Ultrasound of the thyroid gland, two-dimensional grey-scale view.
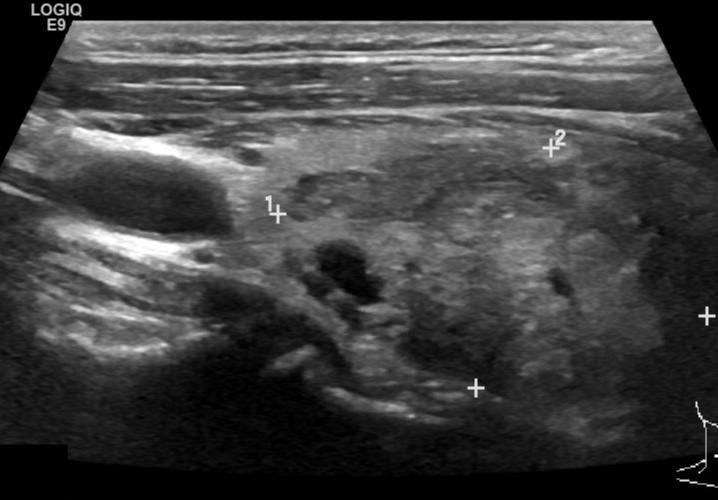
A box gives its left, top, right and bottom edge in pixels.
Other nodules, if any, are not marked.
biopsy: benign
nodule box: [279, 138, 582, 388]